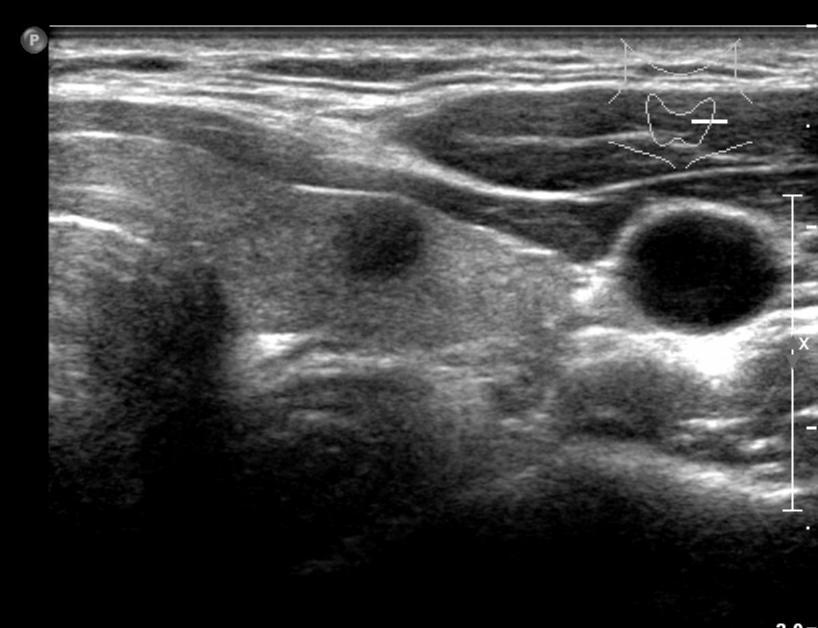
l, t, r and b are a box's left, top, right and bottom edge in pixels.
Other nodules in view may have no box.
B-mode ultrasound of the thyroid.
FINDINGS
A thyroid nodule is seen at (l=320, t=191, r=435, b=301).
BIOPSY
Malignant nodule.